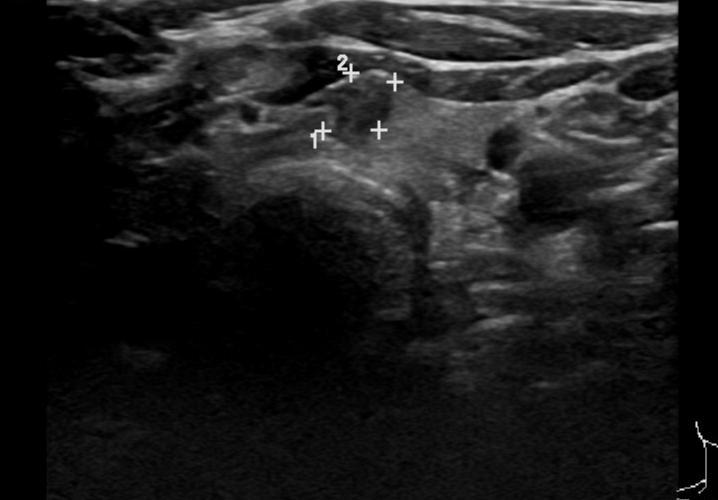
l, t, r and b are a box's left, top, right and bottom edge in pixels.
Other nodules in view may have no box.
B-mode ultrasound of the thyroid.
Ultrasound: A thyroid nodule is seen at (l=319, t=74, r=393, b=135). Its width is about a tenth of the image's.
Biopsy: Benign.